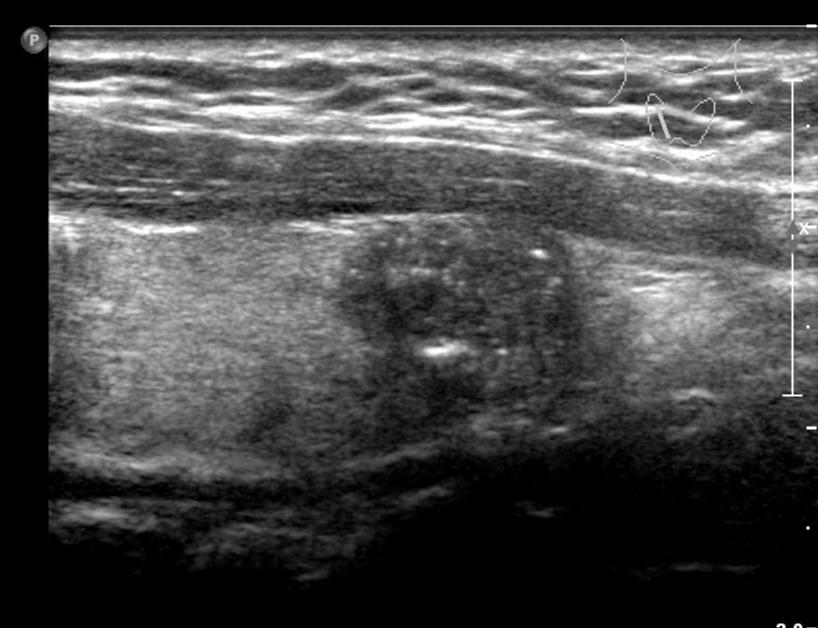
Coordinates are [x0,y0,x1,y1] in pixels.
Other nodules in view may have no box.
Still image from a thyroid ultrasound examination.
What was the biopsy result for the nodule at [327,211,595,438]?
Malignant on biopsy.